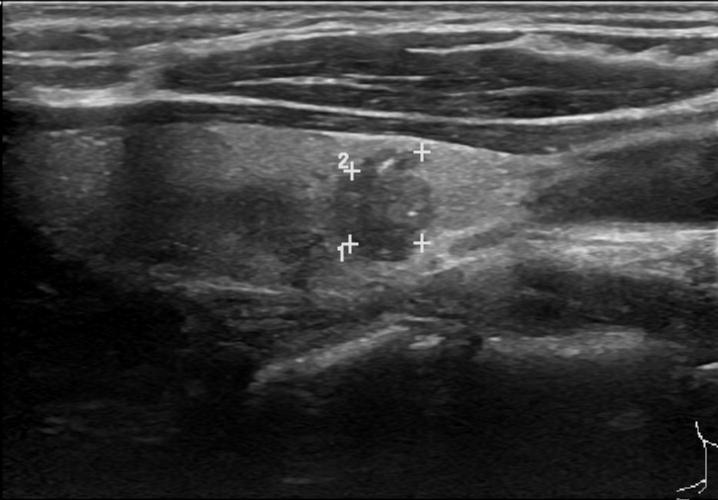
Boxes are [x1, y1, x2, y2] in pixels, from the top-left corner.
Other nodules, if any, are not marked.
This is a B-mode ultrasound image of the thyroid gland.
Pathology: malignant
Location: [334, 143, 444, 266]